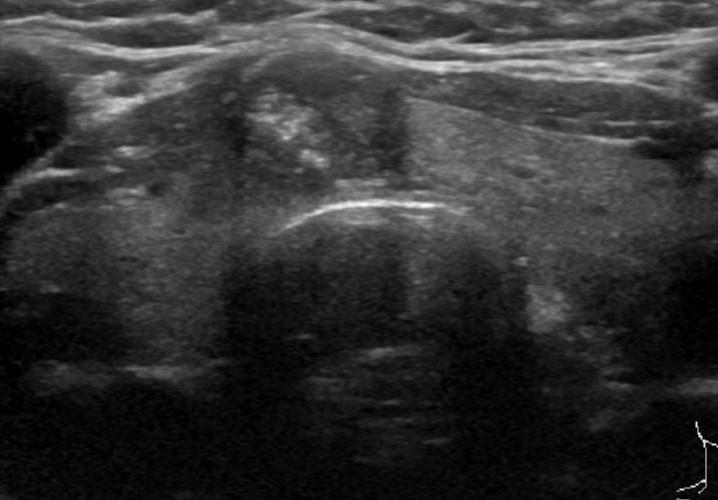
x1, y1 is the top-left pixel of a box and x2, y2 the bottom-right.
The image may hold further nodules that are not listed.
Thyroid sonogram, B-mode.
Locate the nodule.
(x1=233 y1=39 x2=421 y2=184)
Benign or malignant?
Malignant.